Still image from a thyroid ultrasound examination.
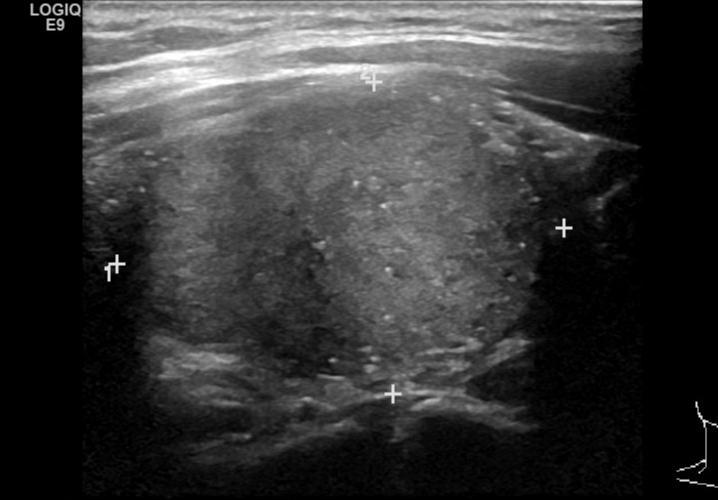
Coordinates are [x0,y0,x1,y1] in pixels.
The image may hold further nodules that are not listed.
Biopsy-proven malignant nodule at [110,86,562,401].